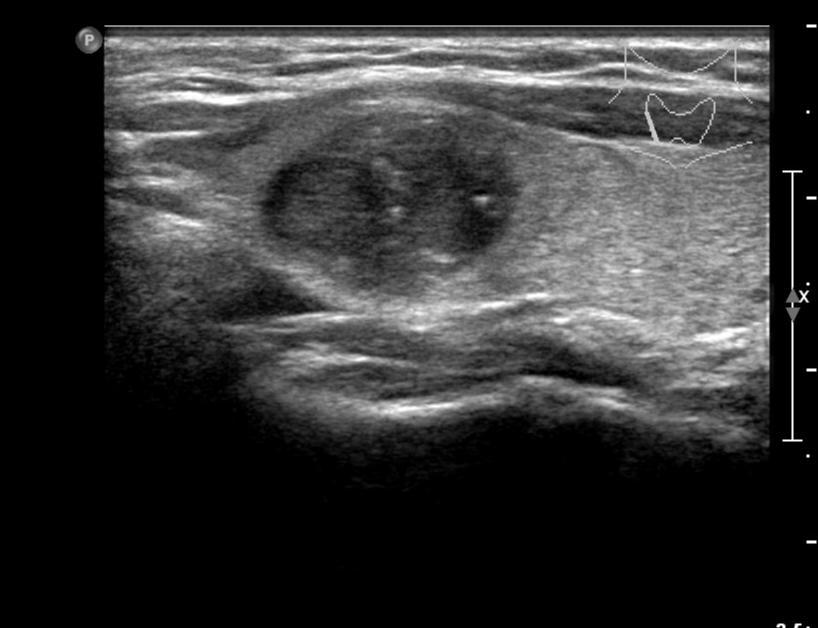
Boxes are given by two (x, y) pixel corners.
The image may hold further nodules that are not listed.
Grey-scale thyroid ultrasound image.
At (262, 85)-(534, 298) there is a thyroid nodule that proved malignant on biopsy.